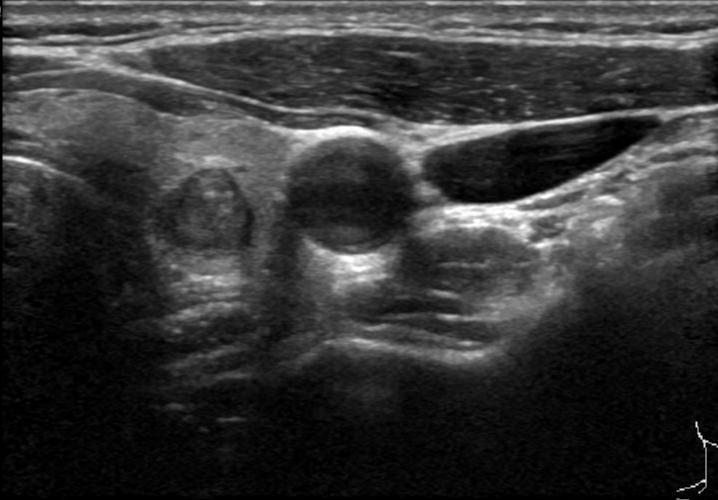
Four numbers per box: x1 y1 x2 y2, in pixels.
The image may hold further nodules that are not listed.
Thyroid sonogram, B-mode.
Ultrasound: There is a thyroid nodule at (144 142 264 270).
Biopsy: Malignant.